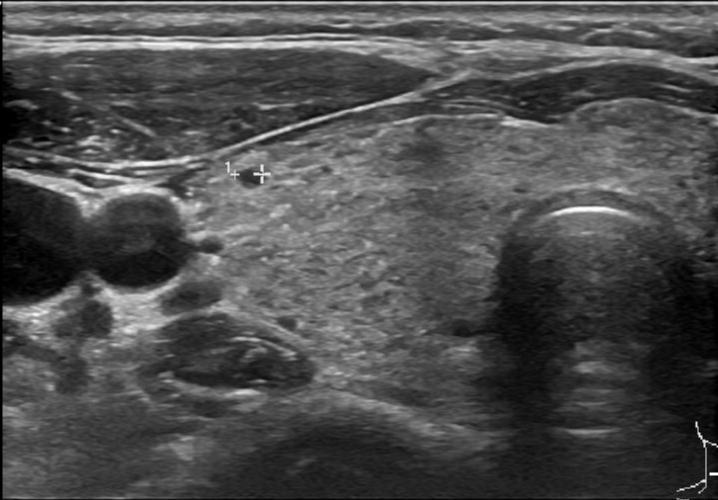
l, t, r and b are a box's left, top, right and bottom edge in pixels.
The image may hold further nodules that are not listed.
Ultrasound of the thyroid gland, two-dimensional grey-scale view.
A benign thyroid nodule, confirmed by biopsy, at (l=236, t=158, r=259, b=192).